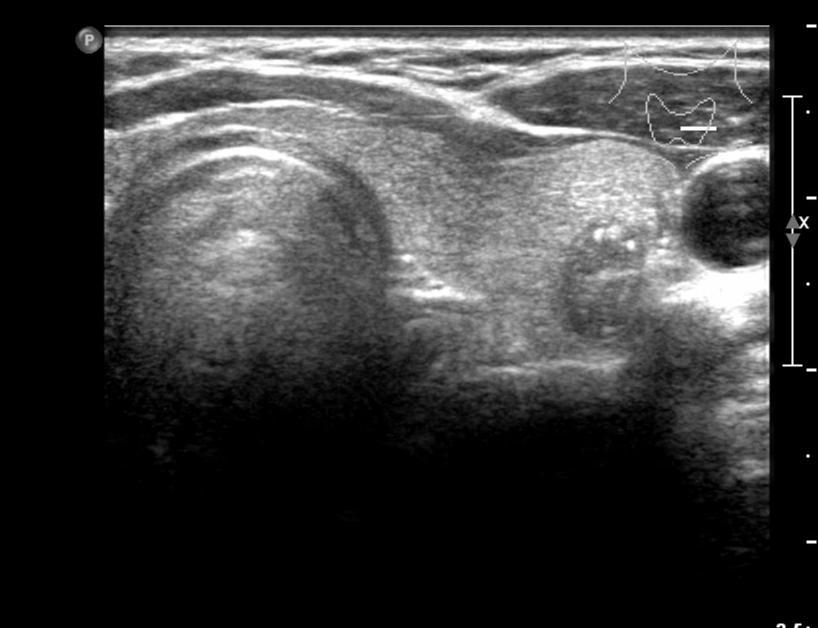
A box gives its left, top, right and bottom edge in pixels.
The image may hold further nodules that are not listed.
Thyroid sonogram, B-mode.
There is a thyroid nodule at [549, 207, 645, 339]. Biopsy result: malignant.